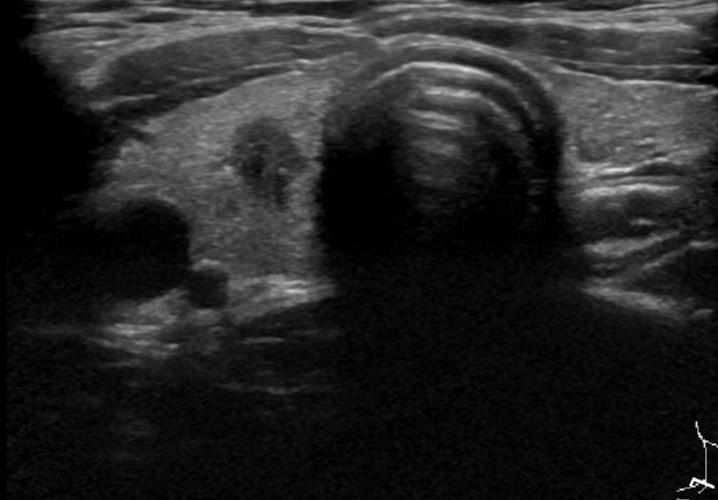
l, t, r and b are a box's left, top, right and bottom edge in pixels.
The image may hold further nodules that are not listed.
Thyroid sonogram, B-mode.
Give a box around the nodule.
At (l=221, t=113, r=313, b=216).
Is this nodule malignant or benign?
It was malignant on biopsy.